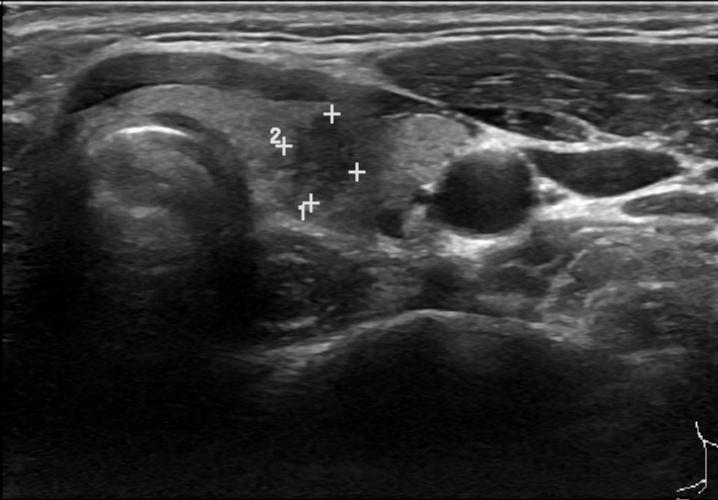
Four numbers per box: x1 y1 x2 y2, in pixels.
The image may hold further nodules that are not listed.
Thyroid sonogram, B-mode.
At (289 111 351 200) there is a thyroid nodule that proved malignant on biopsy. Its width is under a tenth of the image's.